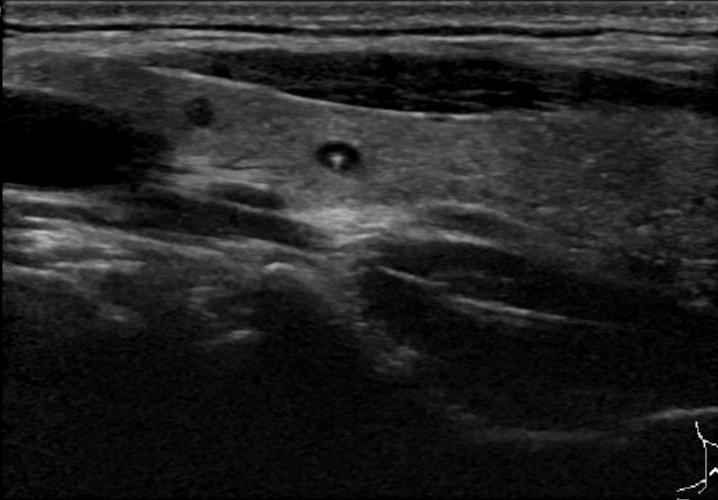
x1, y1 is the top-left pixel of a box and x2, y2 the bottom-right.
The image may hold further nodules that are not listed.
Ultrasound of the thyroid gland, two-dimensional grey-scale view.
Nodule: (x1=311 y1=134 x2=369 y2=175)
Biopsy result: benign